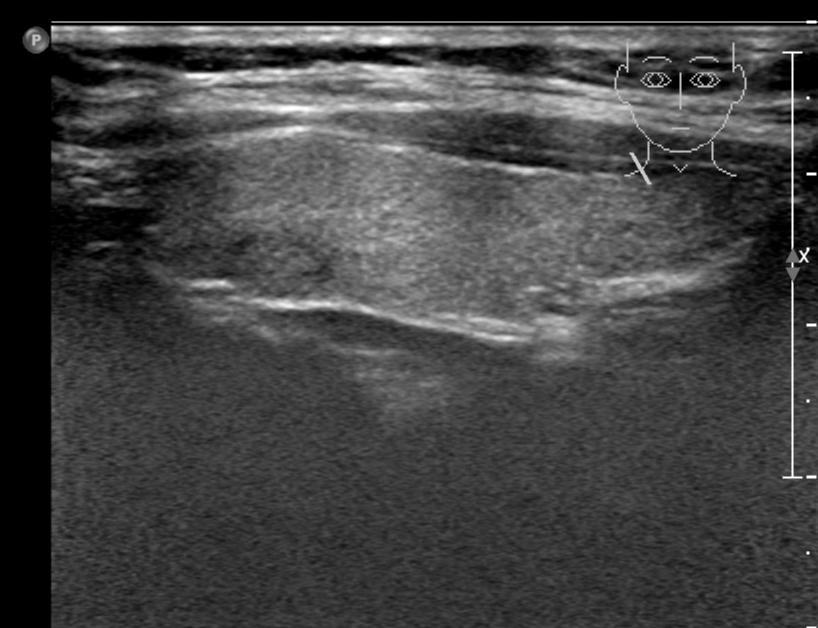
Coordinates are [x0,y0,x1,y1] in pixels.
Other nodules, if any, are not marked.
Still image from a thyroid ultrasound examination.
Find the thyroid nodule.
[216,224,341,305]
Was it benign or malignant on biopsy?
It was benign on biopsy.